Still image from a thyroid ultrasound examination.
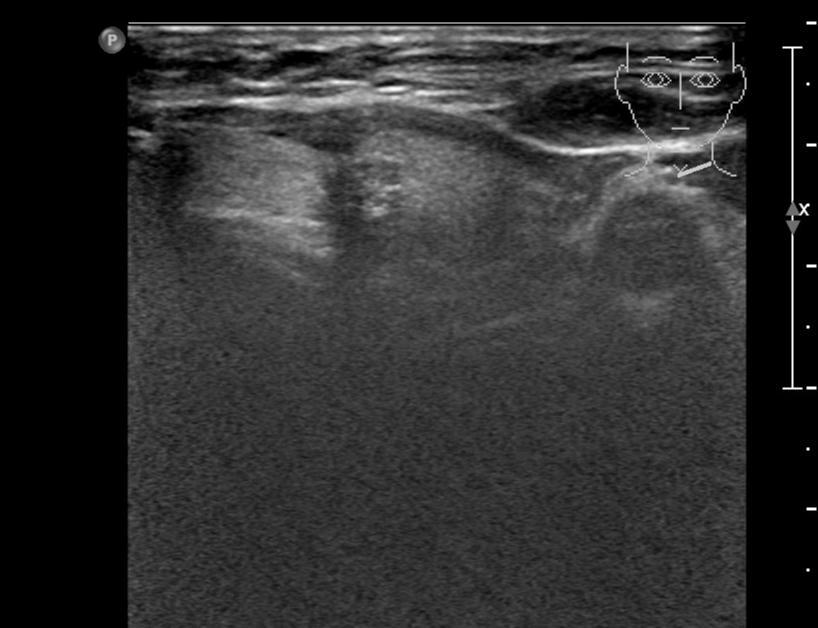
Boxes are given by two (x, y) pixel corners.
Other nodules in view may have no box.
FINDINGS
A thyroid nodule occupies (314, 142)-(416, 258).
BIOPSY
Malignant nodule.